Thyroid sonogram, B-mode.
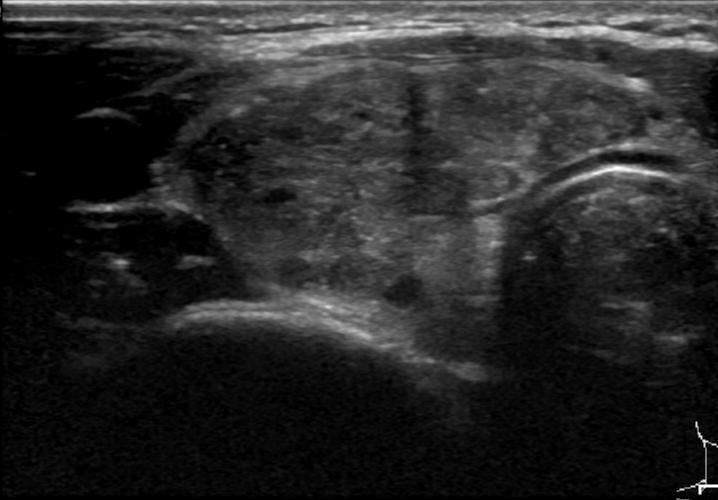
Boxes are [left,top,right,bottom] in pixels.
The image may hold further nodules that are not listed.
{"nodules": [{"box": [164,38,674,319]}], "biopsy": "malignant"}